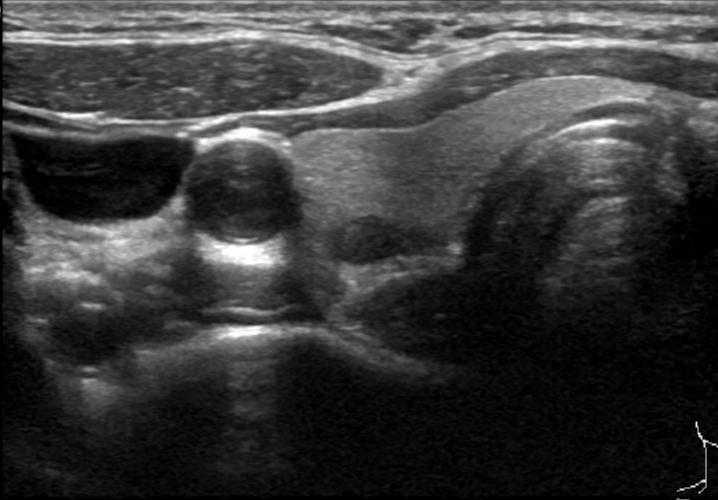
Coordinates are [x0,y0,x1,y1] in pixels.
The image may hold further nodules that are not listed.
Neck ultrasound showing the thyroid, grey scale.
Pathology: malignant
Location: [324,203,404,274]